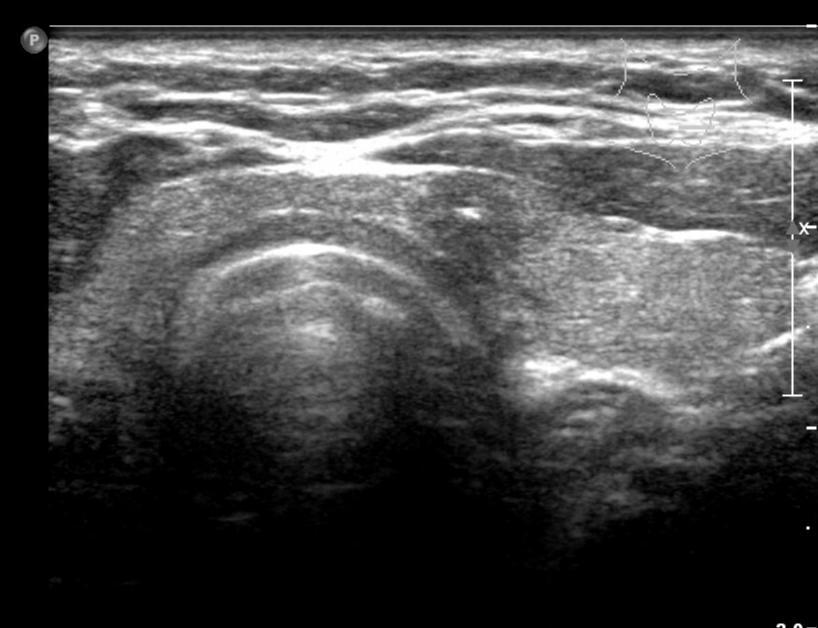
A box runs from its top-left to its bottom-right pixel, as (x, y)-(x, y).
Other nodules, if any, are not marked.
B-mode thyroid ultrasound.
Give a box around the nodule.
The nodule is at (404, 170)-(532, 267).
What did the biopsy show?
It was malignant on biopsy.